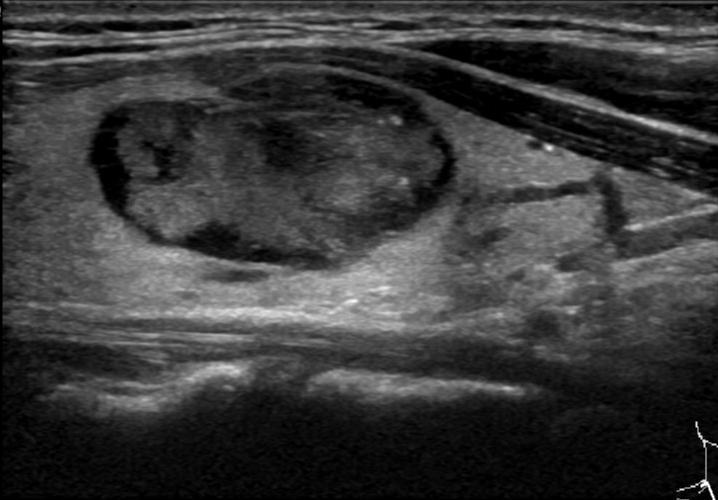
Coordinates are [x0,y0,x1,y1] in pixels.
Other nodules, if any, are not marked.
B-mode ultrasound of the thyroid.
{"nodules": [{"box": [87,65,474,282]}], "biopsy": "malignant"}